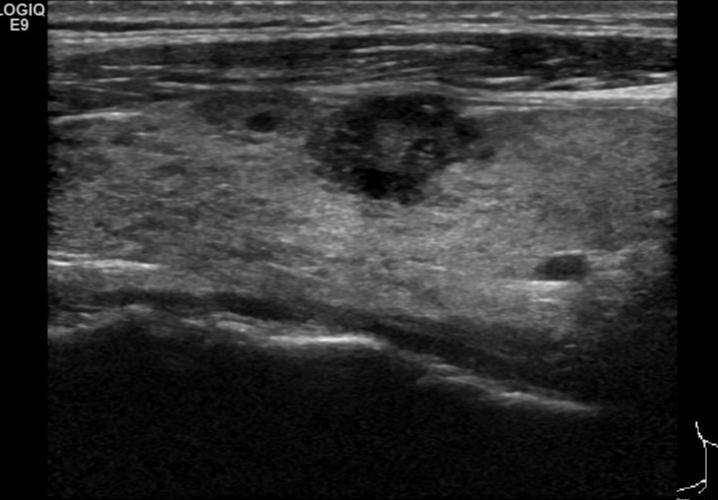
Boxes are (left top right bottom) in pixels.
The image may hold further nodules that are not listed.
B-mode thyroid ultrasound.
FINDINGS
The nodule is at (288 81 488 215).
BIOPSY
Malignant.